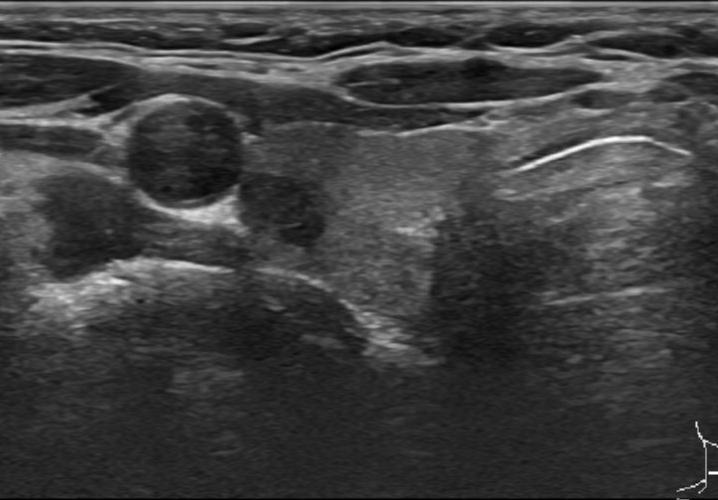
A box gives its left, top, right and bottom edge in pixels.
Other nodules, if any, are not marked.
B-mode ultrasound of the thyroid.
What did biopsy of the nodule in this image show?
Malignant on biopsy.
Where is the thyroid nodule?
At [228, 160, 327, 252].